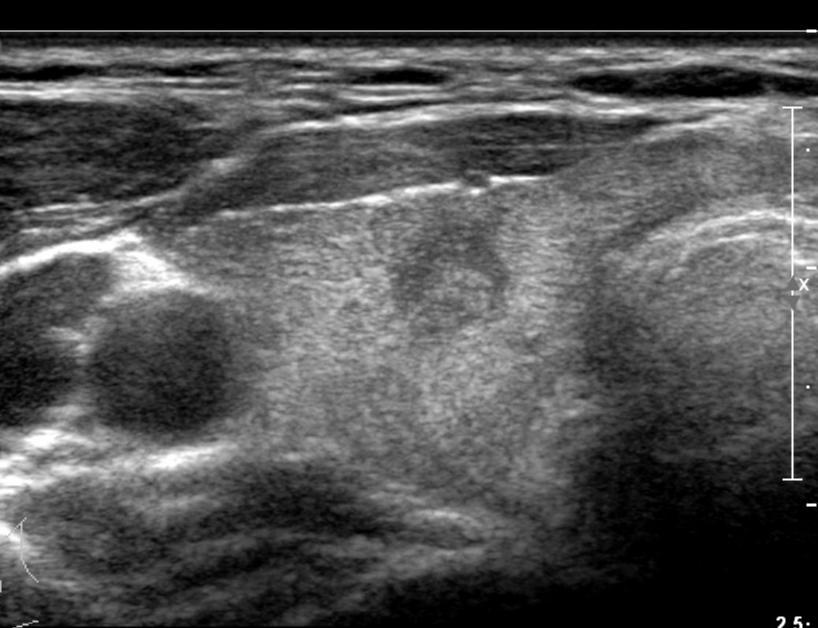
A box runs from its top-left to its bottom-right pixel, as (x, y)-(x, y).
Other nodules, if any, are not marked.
This is a B-mode ultrasound image of the thyroid gland.
nodule box: (380, 217)-(518, 341)
biopsy: malignant